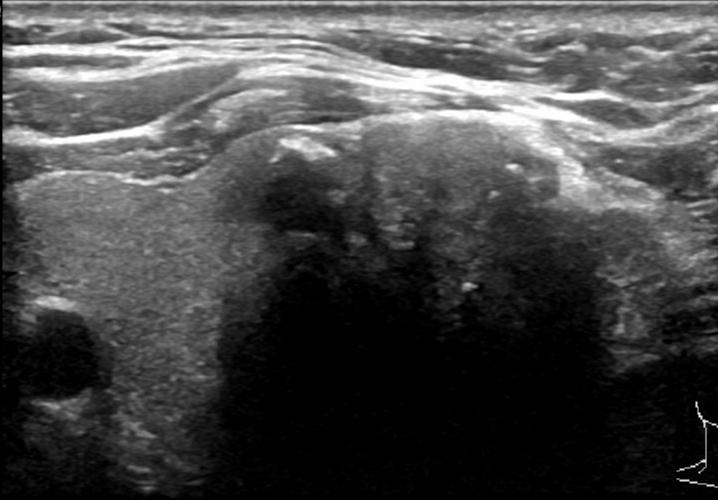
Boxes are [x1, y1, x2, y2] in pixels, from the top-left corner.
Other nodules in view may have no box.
B-mode ultrasound of the thyroid.
{"nodules": [{"box": [215, 122, 364, 231]}], "biopsy": "malignant"}